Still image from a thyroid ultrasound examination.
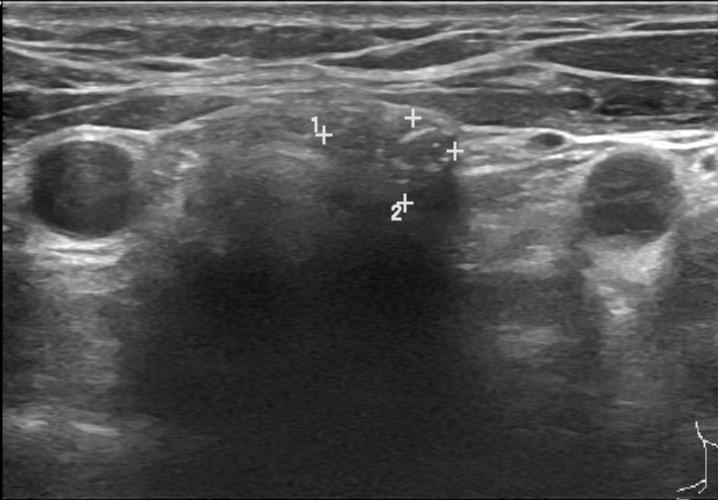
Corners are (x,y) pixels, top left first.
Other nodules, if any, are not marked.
Findings: Thyroid nodule at (329,105) to (453,192).
Pathology: Malignant.